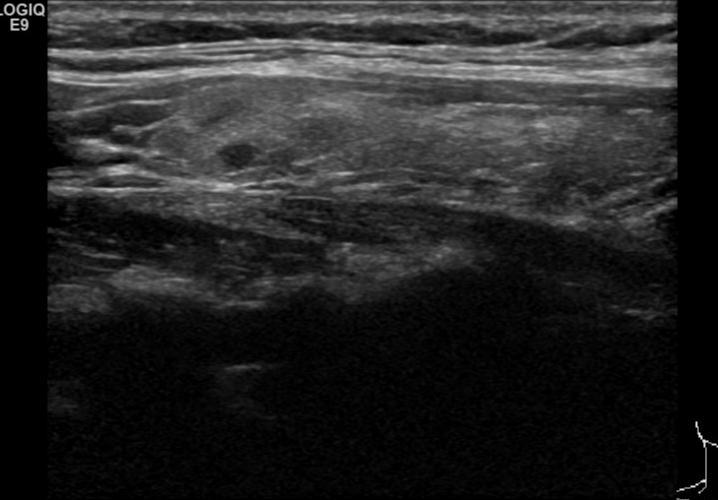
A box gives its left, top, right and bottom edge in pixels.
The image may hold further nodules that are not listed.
B-mode ultrasound of the thyroid.
A nodule lies at [208, 133, 269, 172]. It spans less than a tenth of the image width. Biopsy result: benign.